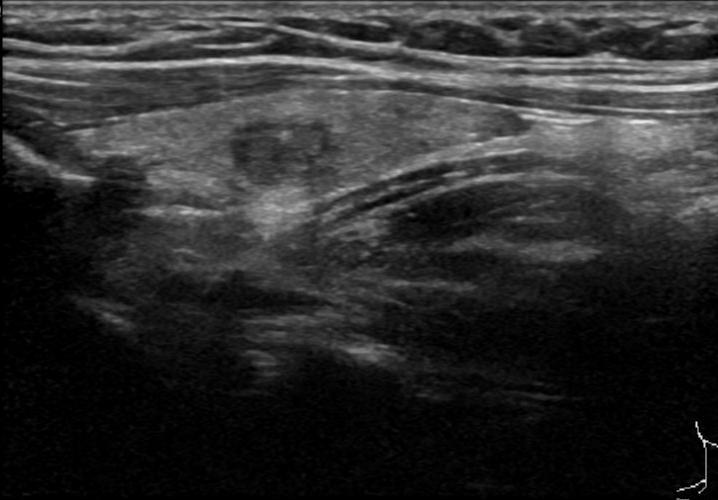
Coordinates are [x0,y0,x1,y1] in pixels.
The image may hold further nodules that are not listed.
This is a B-mode ultrasound image of the thyroid gland.
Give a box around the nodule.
At [224,113,337,195].
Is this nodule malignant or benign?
Biopsy showed a malignant nodule.